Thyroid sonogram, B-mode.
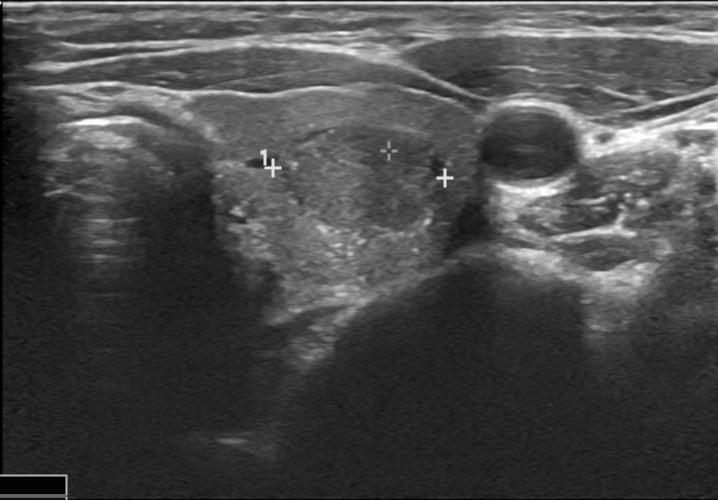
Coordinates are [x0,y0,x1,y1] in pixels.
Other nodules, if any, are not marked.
{"nodules": [{"box": [275,116,440,240]}], "biopsy": "malignant"}